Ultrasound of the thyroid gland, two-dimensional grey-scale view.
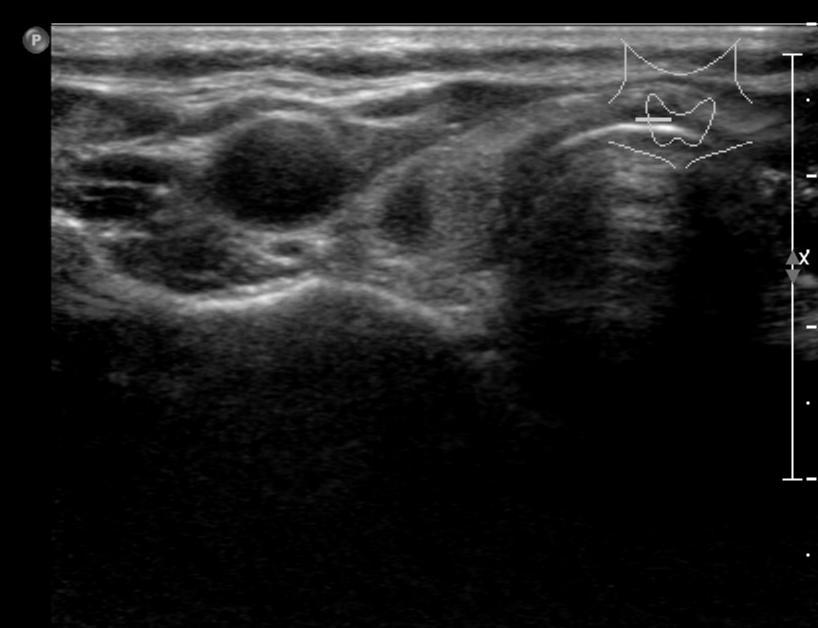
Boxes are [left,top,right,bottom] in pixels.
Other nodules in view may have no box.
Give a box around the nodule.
[373,164,448,256]
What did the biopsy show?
It was malignant on biopsy.